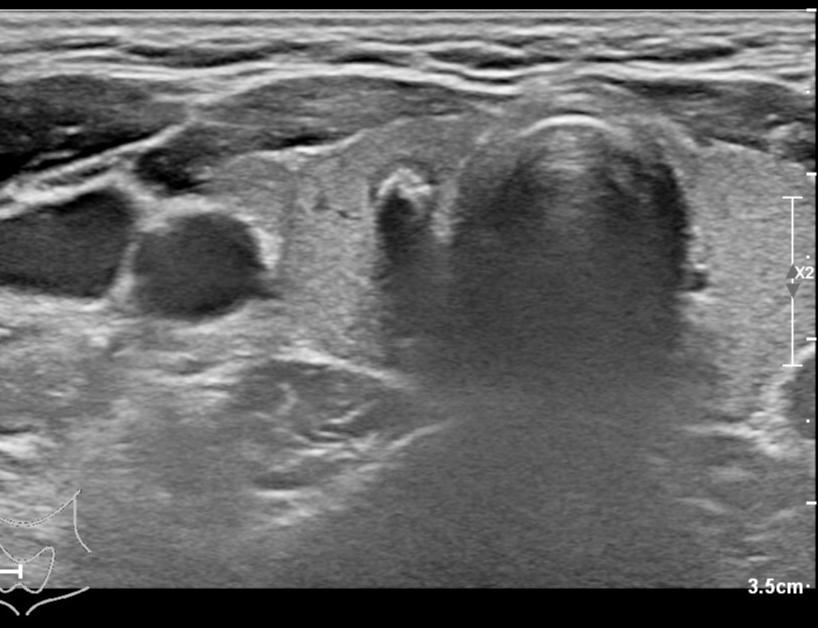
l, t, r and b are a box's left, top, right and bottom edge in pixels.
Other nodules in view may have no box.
B-mode ultrasound of the thyroid.
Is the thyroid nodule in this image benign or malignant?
Malignant on biopsy.
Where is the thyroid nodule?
(l=363, t=143, r=441, b=240)